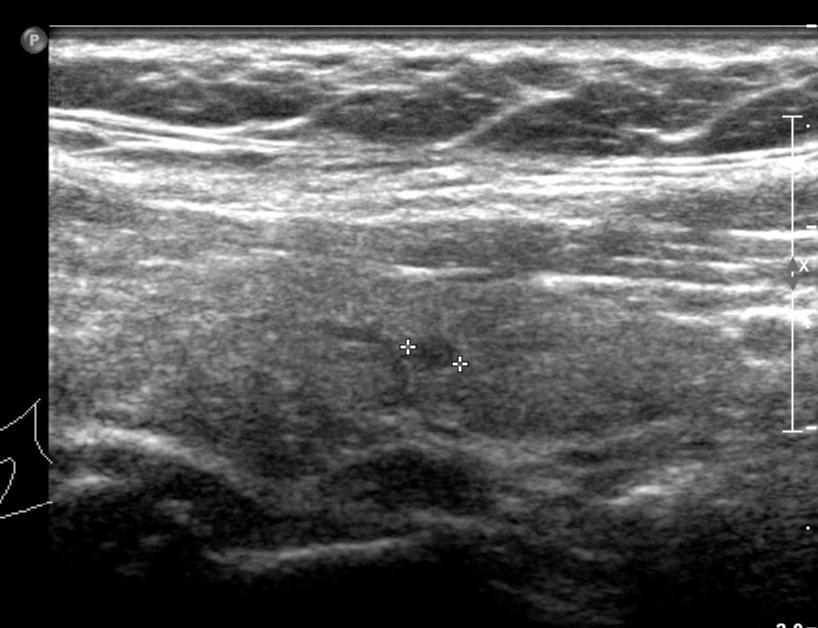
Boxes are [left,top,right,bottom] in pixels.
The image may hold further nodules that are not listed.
Grey-scale thyroid ultrasound image.
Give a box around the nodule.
[411,329,456,373]
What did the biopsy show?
It was benign on biopsy.